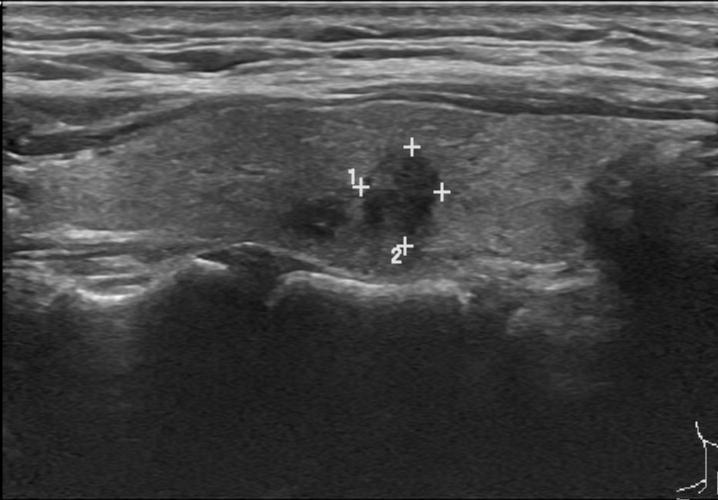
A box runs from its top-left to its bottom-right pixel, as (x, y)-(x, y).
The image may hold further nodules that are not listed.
Ultrasound of the thyroid gland, two-dimensional grey-scale view.
FINDINGS
Thyroid nodule at (364, 143)-(441, 245). It spans about a tenth of the image width.
BIOPSY
Malignant nodule.